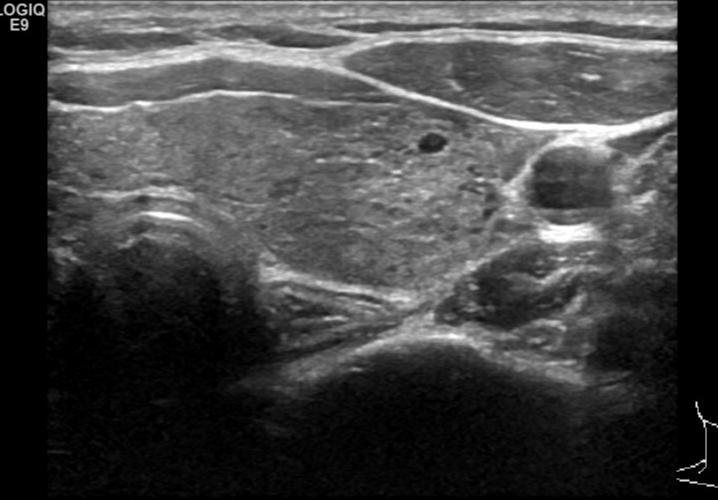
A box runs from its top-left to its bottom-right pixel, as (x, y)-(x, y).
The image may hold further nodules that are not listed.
Neck ultrasound showing the thyroid, grey scale.
A benign thyroid nodule, confirmed by biopsy, at (411, 125)-(458, 163).